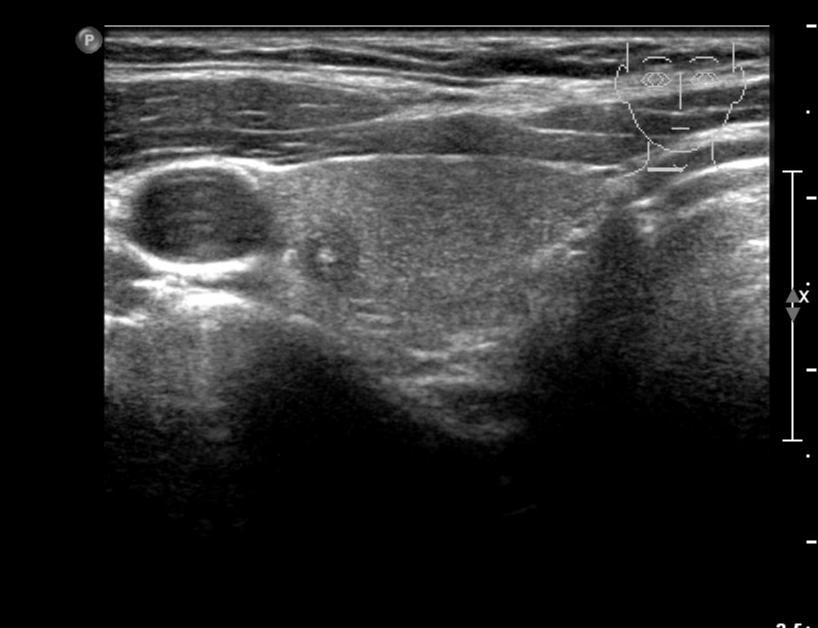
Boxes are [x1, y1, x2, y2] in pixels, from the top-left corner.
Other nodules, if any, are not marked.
Neck ultrasound showing the thyroid, grey scale.
A thyroid nodule is seen at [294, 208, 363, 291]. Biopsy result: malignant.